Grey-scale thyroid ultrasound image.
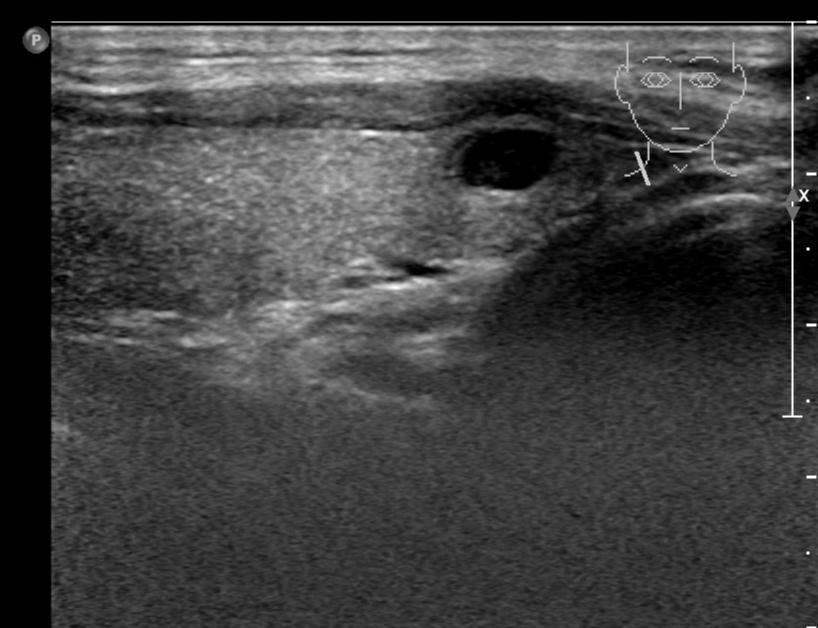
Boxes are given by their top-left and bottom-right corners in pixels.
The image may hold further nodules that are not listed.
nodule box: (428,118) to (568,202)
biopsy: benign